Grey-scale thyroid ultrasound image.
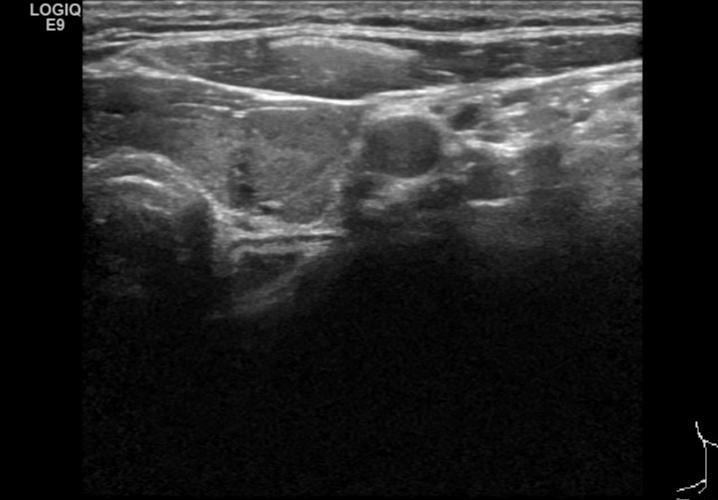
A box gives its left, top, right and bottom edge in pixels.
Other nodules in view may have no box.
Finding: A thyroid nodule is seen at [221, 129, 267, 211].
Outcome: Malignant nodule.